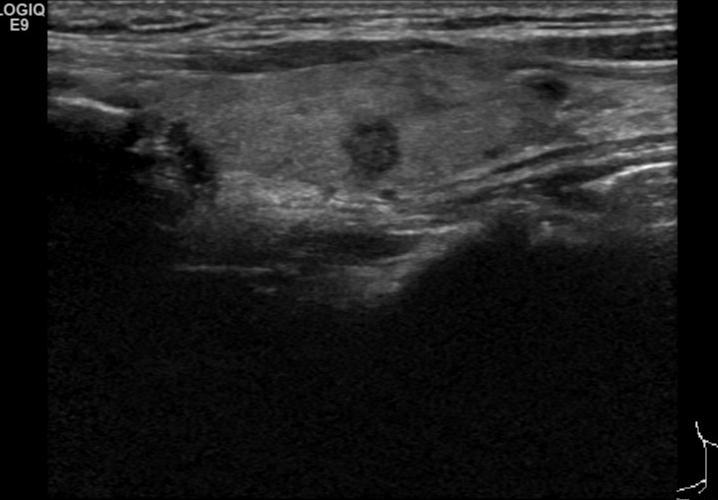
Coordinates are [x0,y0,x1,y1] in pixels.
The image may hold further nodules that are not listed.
Neck ultrasound showing the thyroid, grey scale.
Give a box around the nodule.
[338,106,406,186]
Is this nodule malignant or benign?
Benign on biopsy.